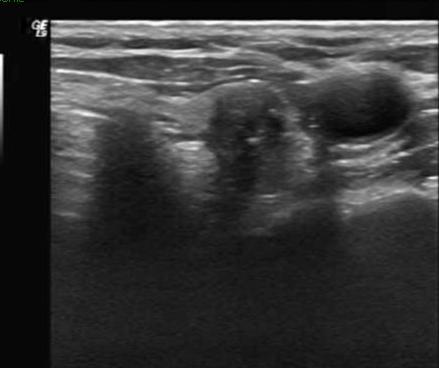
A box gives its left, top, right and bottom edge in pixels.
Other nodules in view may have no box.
B-mode thyroid ultrasound.
Findings: A thyroid nodule is seen at [201, 83, 289, 164].
Pathology: Malignant.